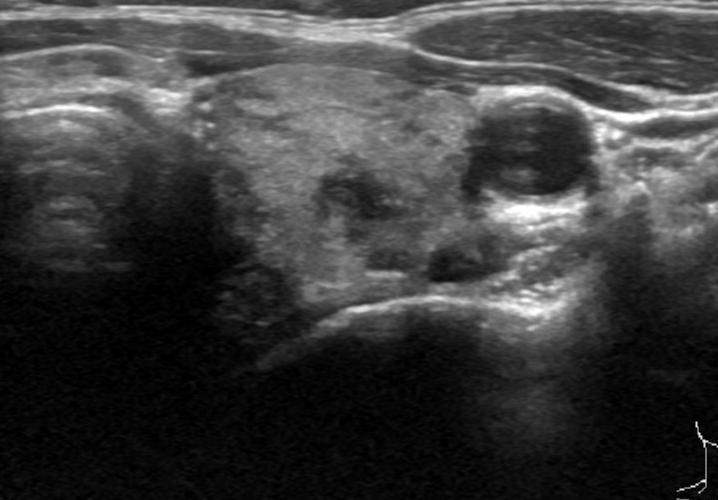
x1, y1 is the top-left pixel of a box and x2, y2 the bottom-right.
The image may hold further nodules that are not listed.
Grey-scale thyroid ultrasound image.
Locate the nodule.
(x1=311 y1=151 x2=424 y2=242)
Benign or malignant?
It was malignant on biopsy.